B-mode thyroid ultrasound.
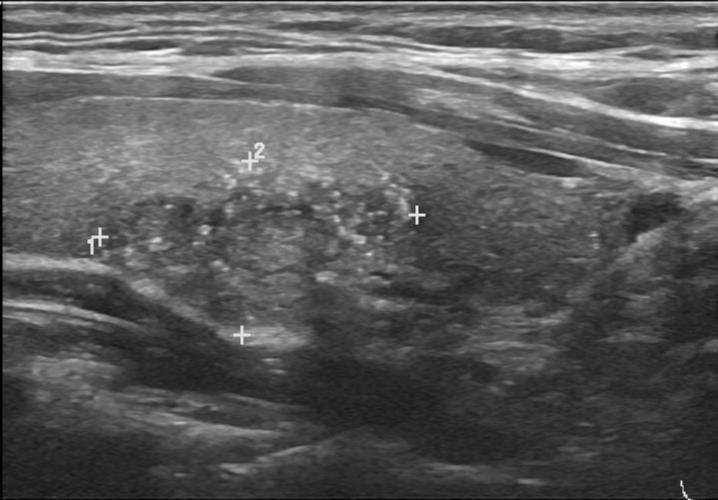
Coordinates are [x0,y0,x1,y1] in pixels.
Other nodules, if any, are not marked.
{"nodules": [{"box": [107,158,410,328]}], "biopsy": "malignant"}